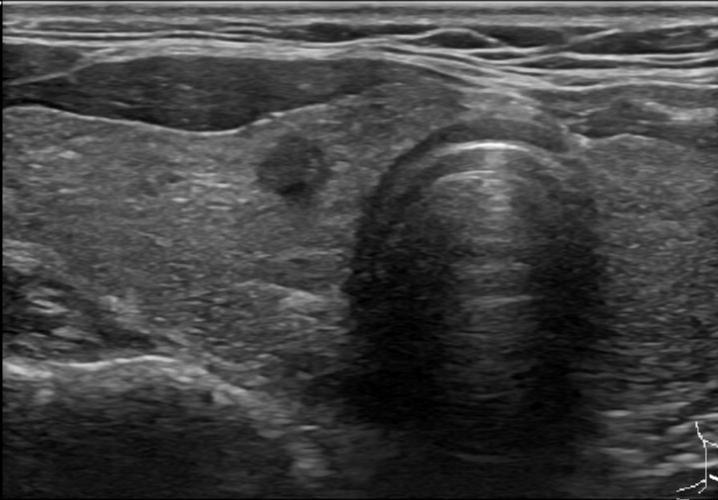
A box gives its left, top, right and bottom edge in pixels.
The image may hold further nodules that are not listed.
This is a B-mode ultrasound image of the thyroid gland.
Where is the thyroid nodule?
The nodule is at [245, 125, 345, 209].
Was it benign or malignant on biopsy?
Malignant on biopsy.